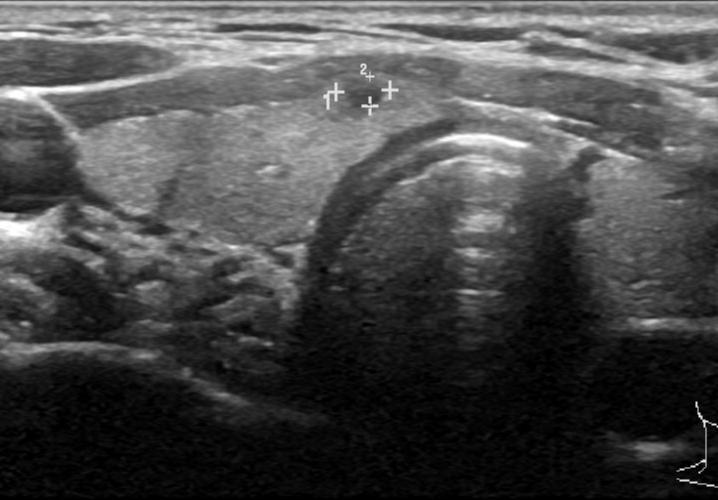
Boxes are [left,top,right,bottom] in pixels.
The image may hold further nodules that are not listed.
Neck ultrasound showing the thyroid, grey scale.
nodule box: [340,72,382,106]
biopsy: benign